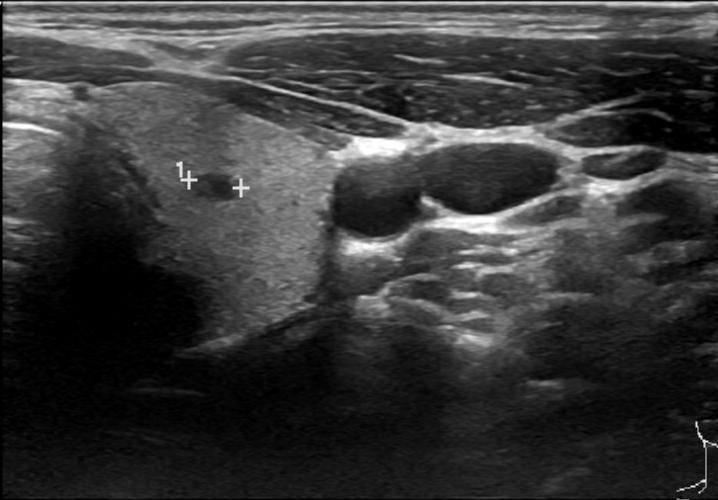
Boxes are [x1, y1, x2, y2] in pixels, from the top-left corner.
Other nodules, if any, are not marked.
Still image from a thyroid ultrasound examination.
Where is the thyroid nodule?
At [193, 166, 237, 200].
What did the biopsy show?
It was benign on biopsy.